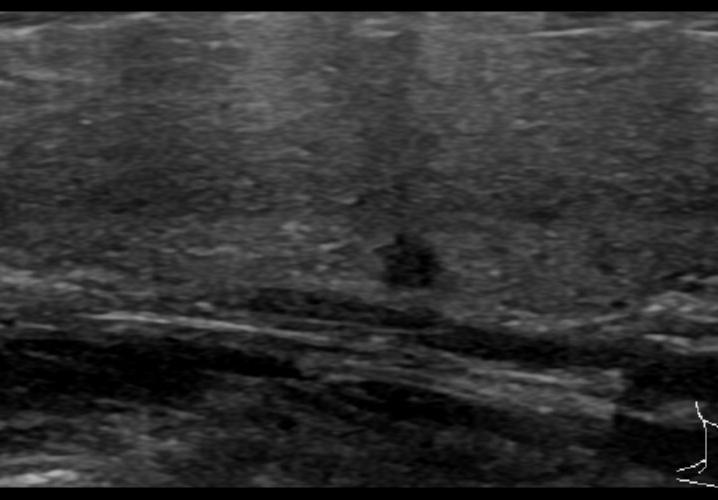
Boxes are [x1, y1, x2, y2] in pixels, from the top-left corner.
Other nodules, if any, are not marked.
B-mode ultrasound of the thyroid.
Ultrasound: A nodule lies at [366, 213, 450, 294].
Biopsy: Malignant nodule.